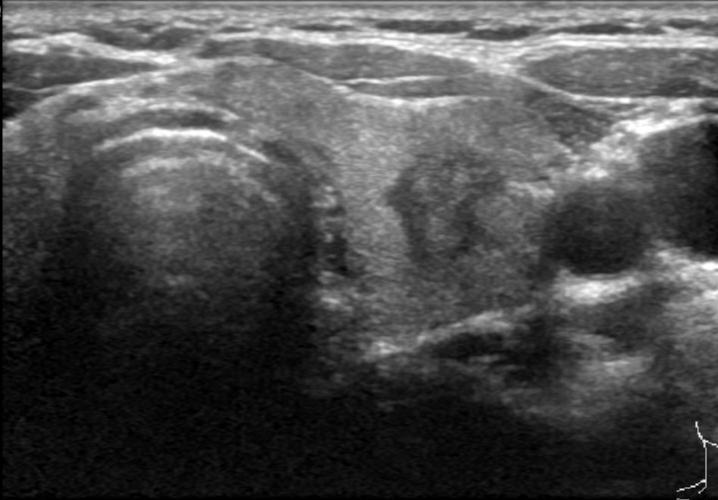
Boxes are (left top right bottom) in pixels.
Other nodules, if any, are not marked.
Still image from a thyroid ultrasound examination.
Thyroid nodule at (372 129 512 268). Biopsy result: malignant.